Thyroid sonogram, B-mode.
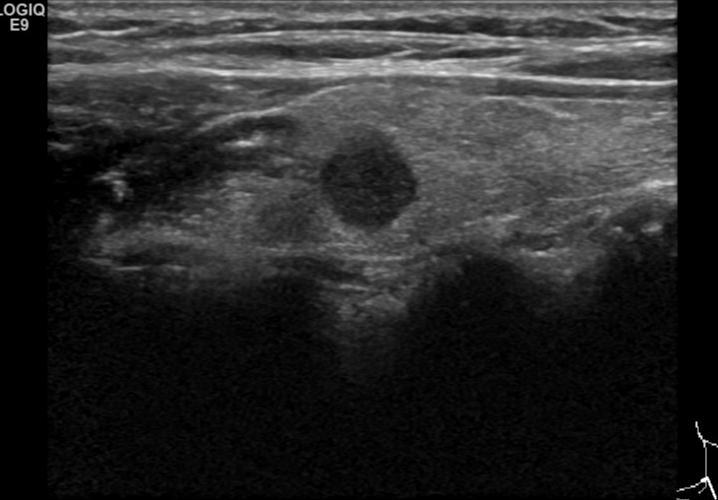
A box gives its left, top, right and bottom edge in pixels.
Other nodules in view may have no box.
A thyroid nodule occupies [319, 118, 429, 247]. Its width is about a sixth of the image's. Malignant on biopsy.